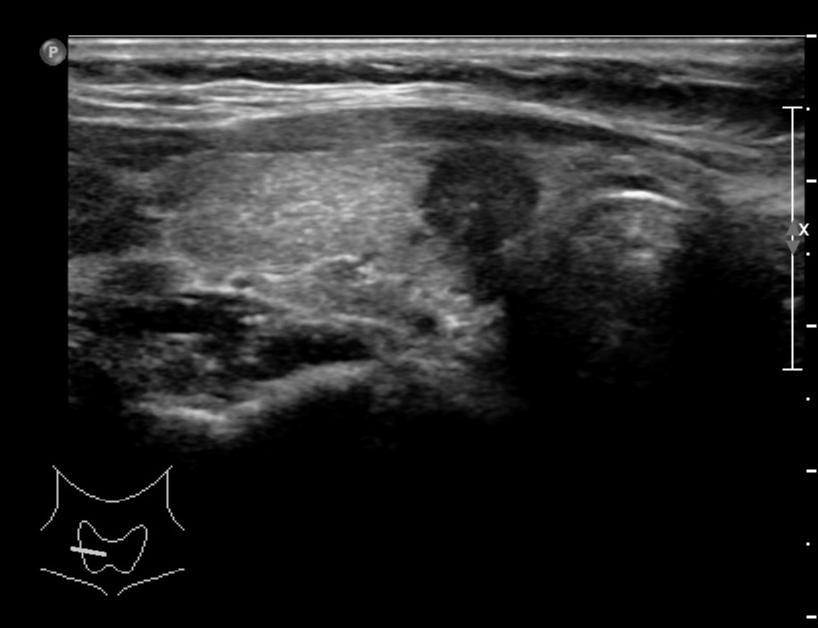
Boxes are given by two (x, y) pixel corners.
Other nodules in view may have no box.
Ultrasound of the thyroid gland, two-dimensional grey-scale view.
Location: (416, 138)-(545, 272)
Pathology: malignant